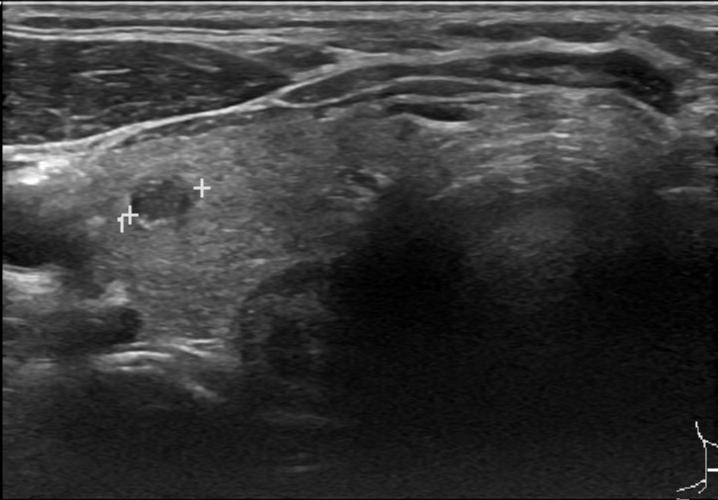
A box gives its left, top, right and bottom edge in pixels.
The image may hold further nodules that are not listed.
Neck ultrasound showing the thyroid, grey scale.
{"nodules": [{"box": [127, 169, 201, 226]}], "biopsy": "malignant"}